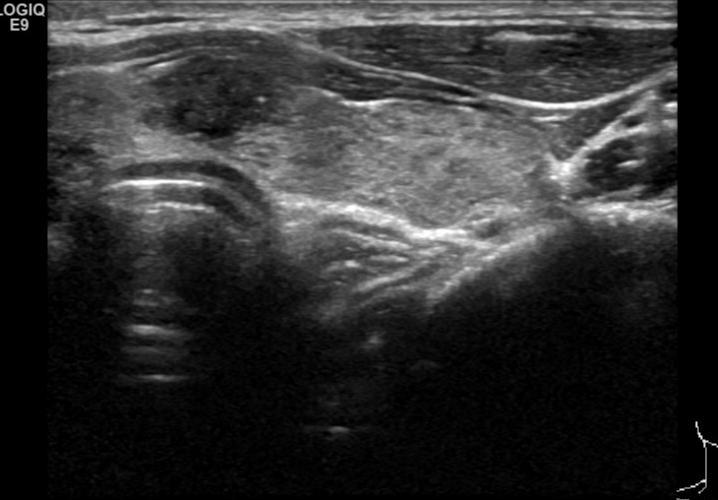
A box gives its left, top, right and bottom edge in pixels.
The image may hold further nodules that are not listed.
Neck ultrasound showing the thyroid, grey scale.
Location: [128, 42, 289, 154]
Pathology: malignant